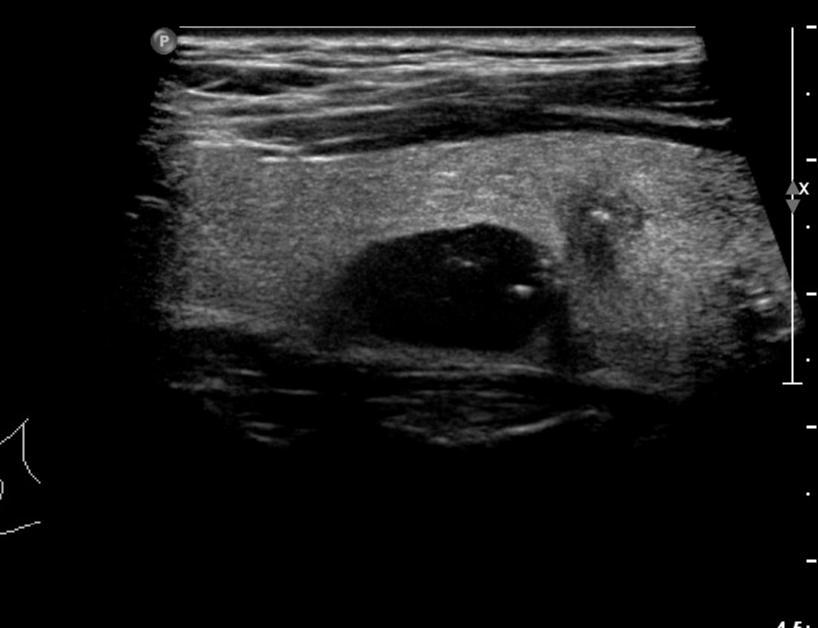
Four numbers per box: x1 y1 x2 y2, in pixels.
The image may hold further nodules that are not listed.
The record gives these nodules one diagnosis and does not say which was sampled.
B-mode ultrasound of the thyroid.
Two nodules are marked, from left to right: (294 220 588 375); (540 170 660 279). Recorded diagnosis for the nodules together: malignant.